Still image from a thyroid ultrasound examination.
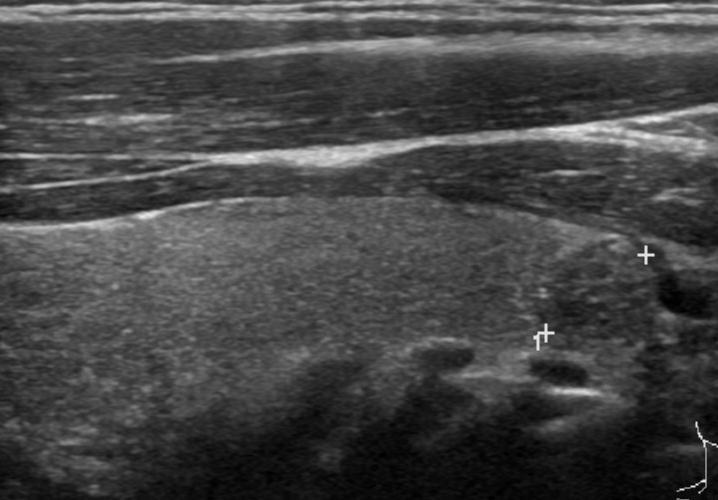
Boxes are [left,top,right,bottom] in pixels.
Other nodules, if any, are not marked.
A thyroid nodule is seen at [537,220,651,359]. The biopsy-confirmed diagnosis is benign.